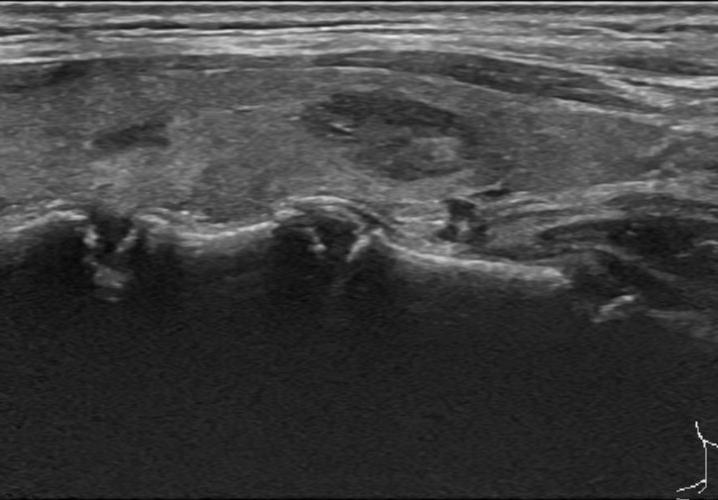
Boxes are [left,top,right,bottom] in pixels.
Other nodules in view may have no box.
Grey-scale thyroid ultrasound image.
A thyroid nodule occupies [297,83,485,189]. Biopsy result: benign.